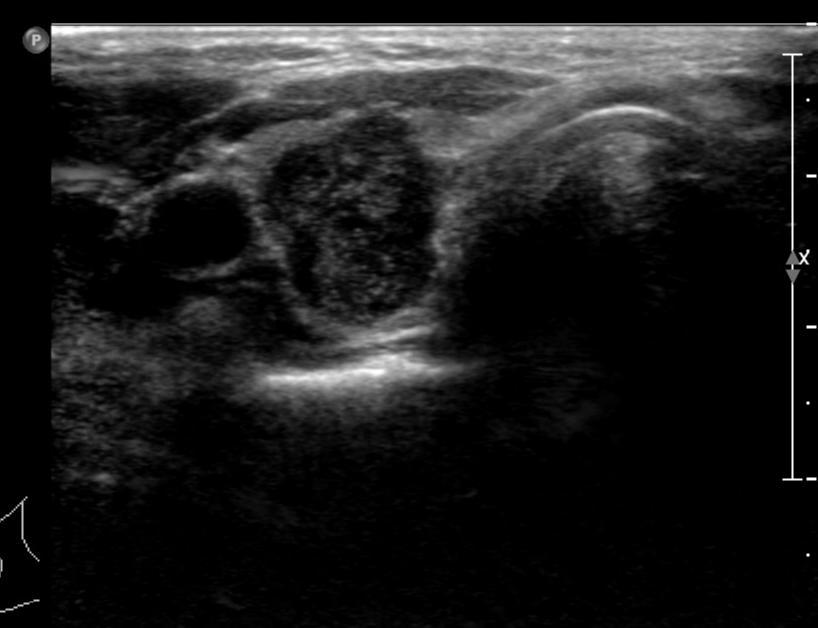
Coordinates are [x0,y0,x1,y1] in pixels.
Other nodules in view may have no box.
B-mode ultrasound of the thyroid.
A nodule lies at [250,98,449,338]. Its width is about a quarter of the image's. It was malignant on biopsy.